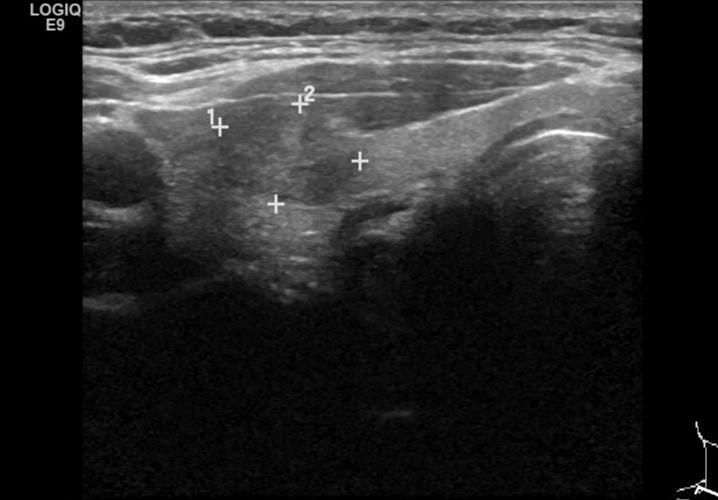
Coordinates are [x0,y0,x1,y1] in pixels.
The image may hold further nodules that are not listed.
Ultrasound of the thyroid gland, two-dimensional grey-scale view.
{"nodules": [{"box": [223,93,355,208]}], "biopsy": "malignant"}